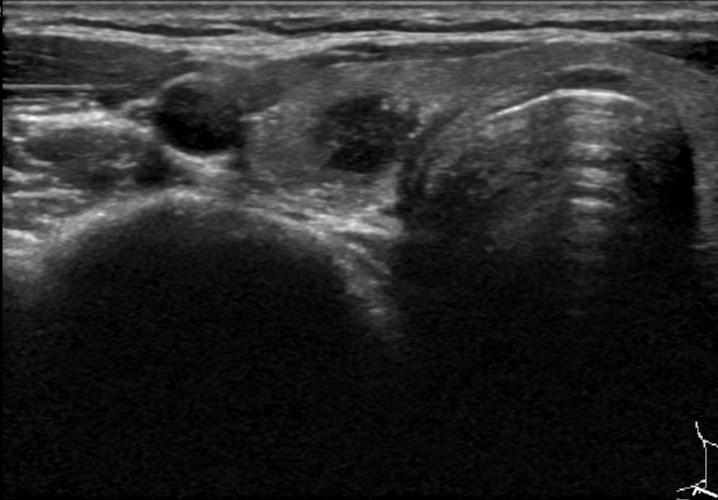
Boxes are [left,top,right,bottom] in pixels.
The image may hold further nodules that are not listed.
B-mode thyroid ultrasound.
A nodule lies at [297,83,429,184]. The biopsy-confirmed diagnosis is malignant.